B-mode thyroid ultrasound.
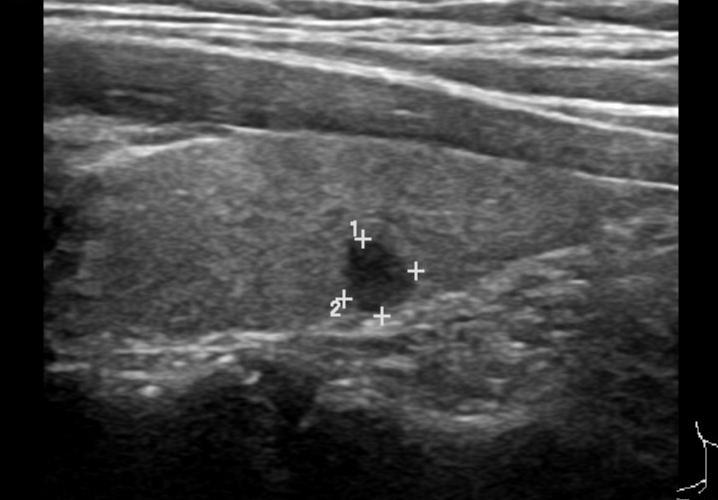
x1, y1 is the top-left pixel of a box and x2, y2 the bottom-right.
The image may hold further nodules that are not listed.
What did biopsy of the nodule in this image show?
Malignant on biopsy.
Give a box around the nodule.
(x1=335 y1=233 x2=417 y2=313)